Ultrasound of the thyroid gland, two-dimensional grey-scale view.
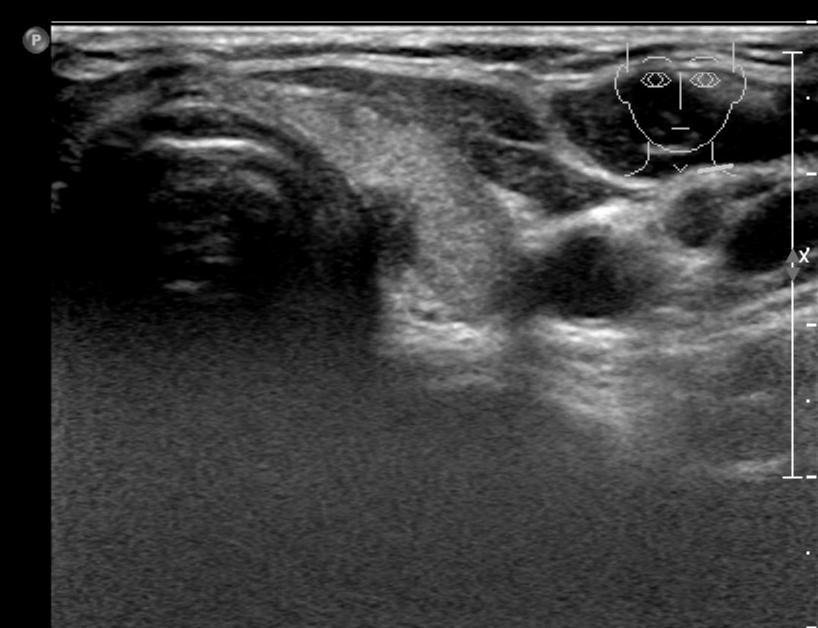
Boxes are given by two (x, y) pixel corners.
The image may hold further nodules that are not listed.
Biopsy-proven malignant nodule at (357, 164)-(431, 294).